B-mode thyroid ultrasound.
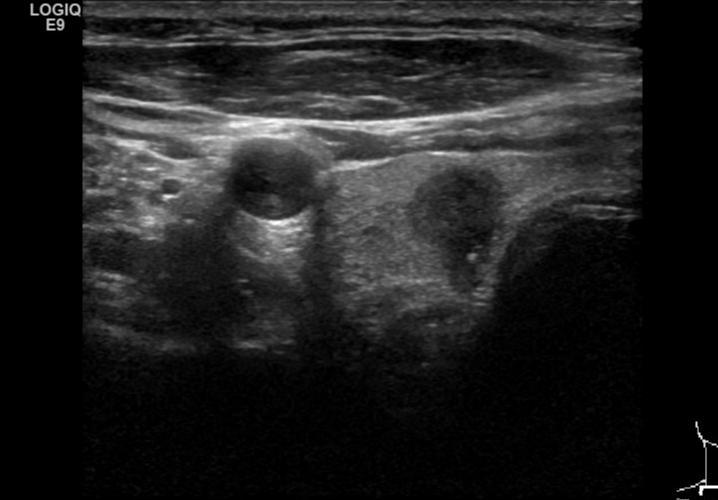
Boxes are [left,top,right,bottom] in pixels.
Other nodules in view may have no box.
{"nodules": [{"box": [405,155,515,310]}], "biopsy": "malignant"}